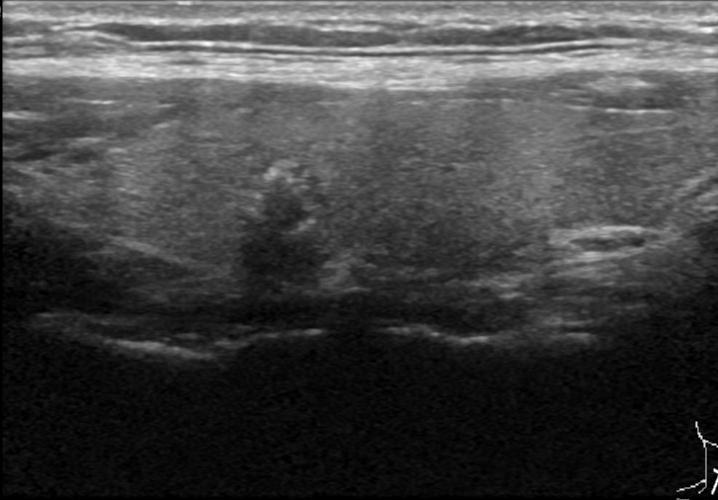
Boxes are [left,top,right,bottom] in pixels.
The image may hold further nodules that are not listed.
Still image from a thyroid ultrasound examination.
FINDINGS
A thyroid nodule is seen at [240,138,329,253].
BIOPSY
Malignant nodule.